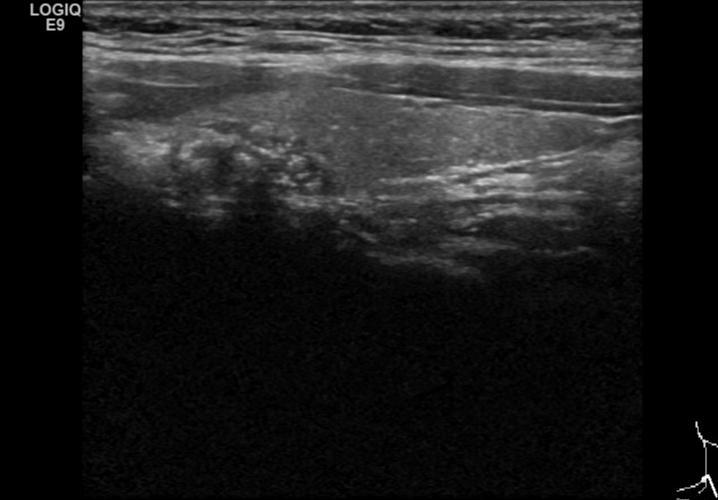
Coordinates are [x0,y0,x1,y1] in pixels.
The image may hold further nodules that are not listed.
Ultrasound of the thyroid gland, two-dimensional grey-scale view.
At [165,116,348,198] there is a thyroid nodule that proved malignant on biopsy.